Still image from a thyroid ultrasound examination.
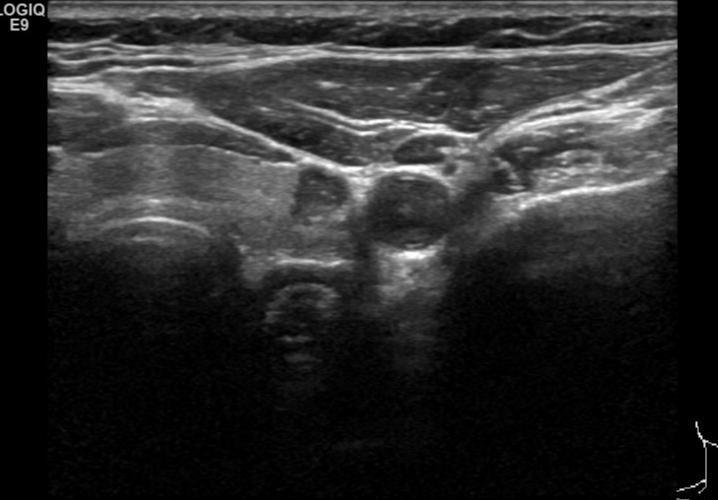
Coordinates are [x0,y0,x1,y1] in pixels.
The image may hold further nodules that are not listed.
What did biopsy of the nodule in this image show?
Biopsy showed a malignant nodule.
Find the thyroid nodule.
[284,156,358,230]